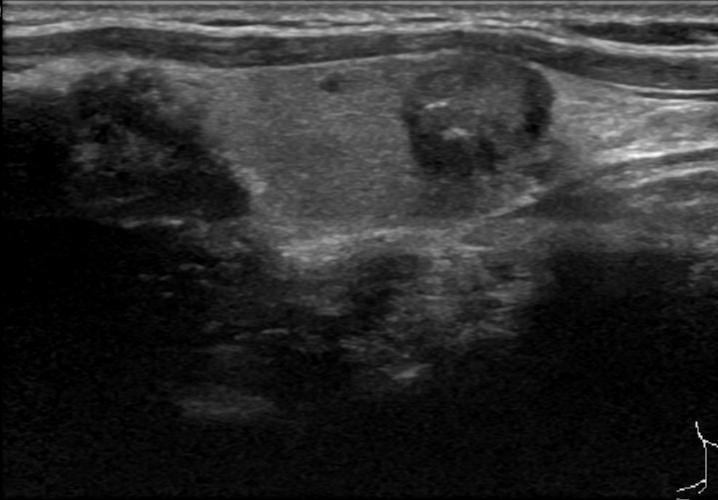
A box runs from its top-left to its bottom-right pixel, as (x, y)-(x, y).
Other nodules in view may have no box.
Neck ultrasound showing the thyroid, grey scale.
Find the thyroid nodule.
The nodule is at (396, 53)-(569, 183).
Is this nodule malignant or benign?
Biopsy showed a malignant nodule.